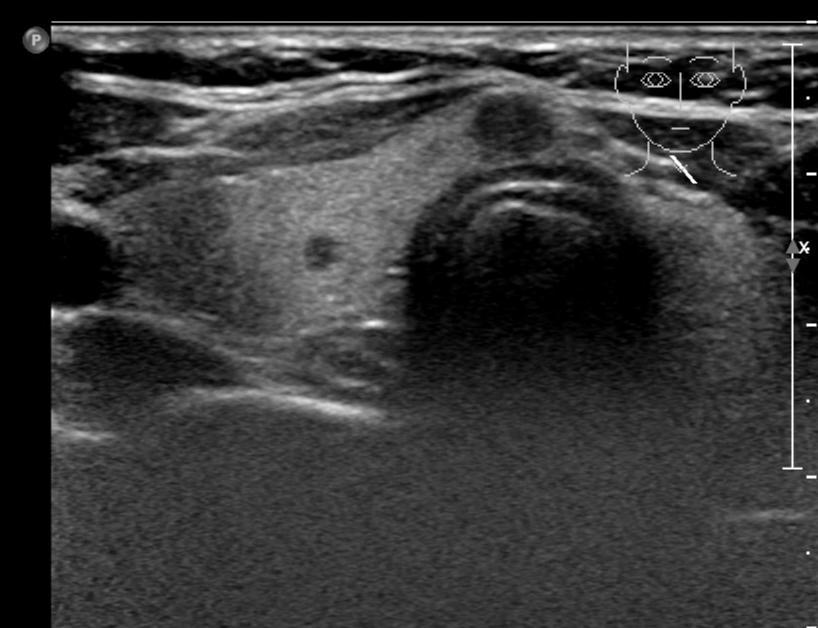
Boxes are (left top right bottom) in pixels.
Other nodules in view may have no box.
Thyroid sonogram, B-mode.
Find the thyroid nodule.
(465 85 558 164)
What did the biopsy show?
It was malignant on biopsy.